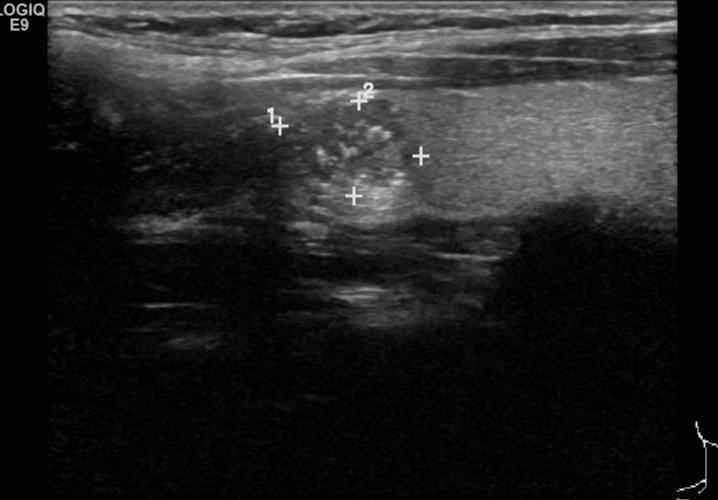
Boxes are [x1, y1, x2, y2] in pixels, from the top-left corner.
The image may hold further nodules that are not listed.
Still image from a thyroid ultrasound examination.
The nodule is at [286, 97, 417, 198]. Biopsy confirmed a malignant nodule.